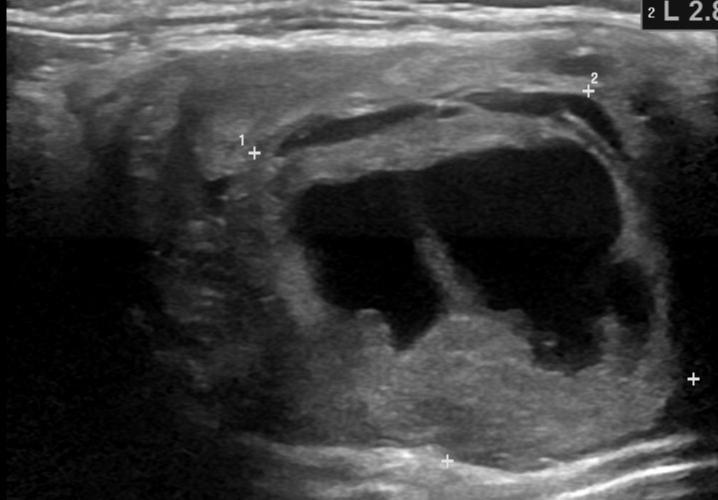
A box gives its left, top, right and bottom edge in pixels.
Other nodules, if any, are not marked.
Ultrasound of the thyroid gland, two-dimensional grey-scale view.
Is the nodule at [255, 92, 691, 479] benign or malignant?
Benign.